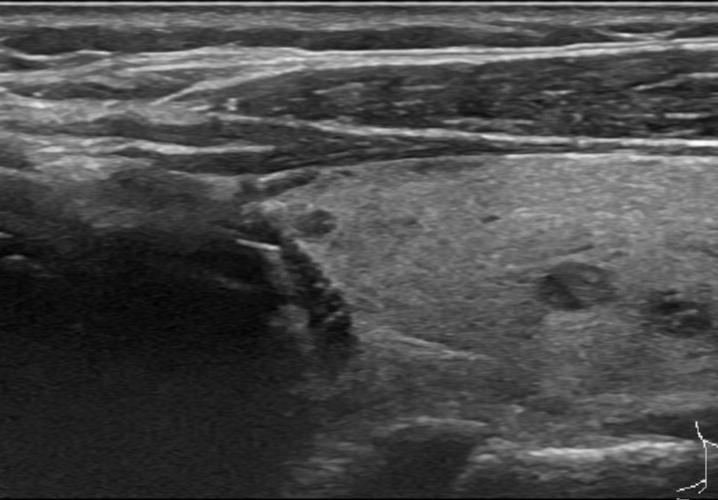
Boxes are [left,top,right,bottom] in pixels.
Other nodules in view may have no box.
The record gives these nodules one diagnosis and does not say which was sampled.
B-mode ultrasound of the thyroid.
Two nodules are marked, from left to right: [528,258,622,317]; [643,283,718,353]. Recorded diagnosis for the nodules together: benign.